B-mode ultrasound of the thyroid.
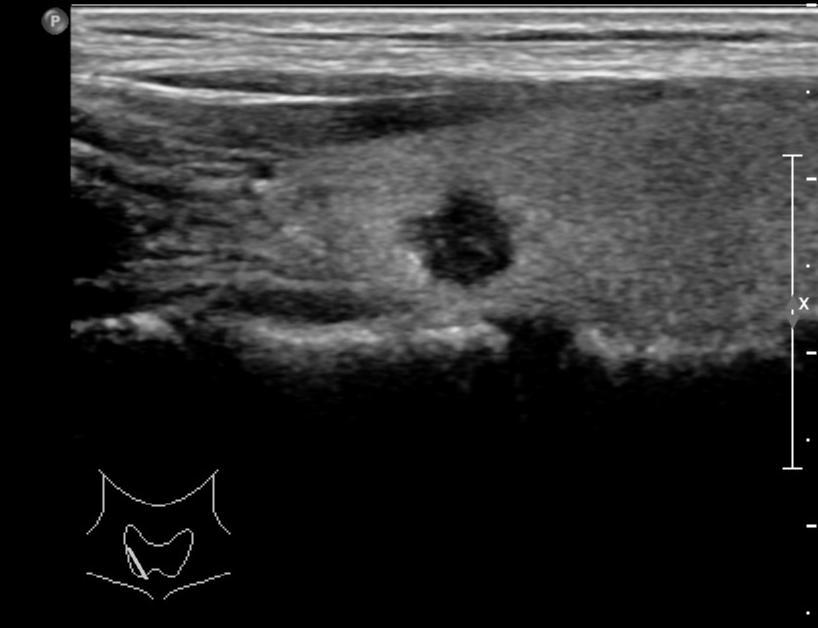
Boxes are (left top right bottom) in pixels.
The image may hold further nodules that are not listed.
Ultrasound: A thyroid nodule occupies (407 177 527 312). Its width is about a sixth of the image's.
Biopsy: Malignant nodule.